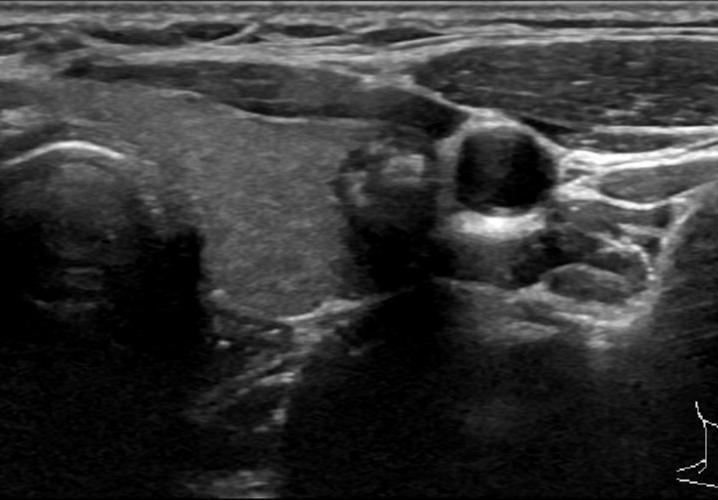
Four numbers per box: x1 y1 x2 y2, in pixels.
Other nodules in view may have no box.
Ultrasound of the thyroid gland, two-dimensional grey-scale view.
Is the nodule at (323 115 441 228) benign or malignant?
Malignant.